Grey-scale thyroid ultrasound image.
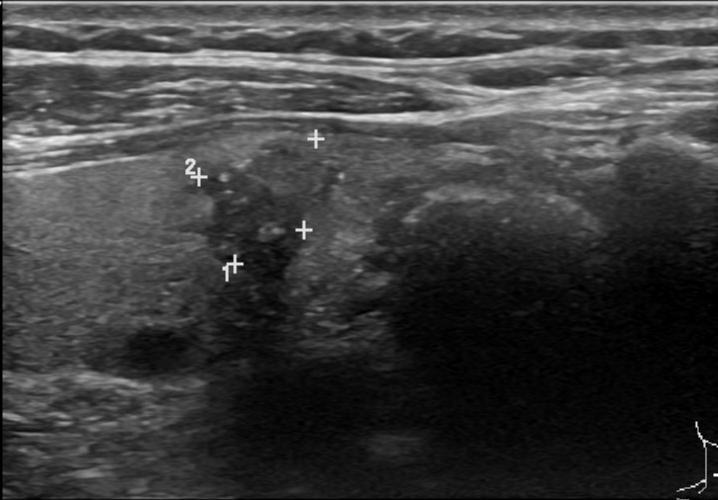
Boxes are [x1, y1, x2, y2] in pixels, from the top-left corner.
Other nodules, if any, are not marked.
At [196, 131, 328, 271] there is a thyroid nodule that proved malignant on biopsy. Its width is about a fifth of the image's.